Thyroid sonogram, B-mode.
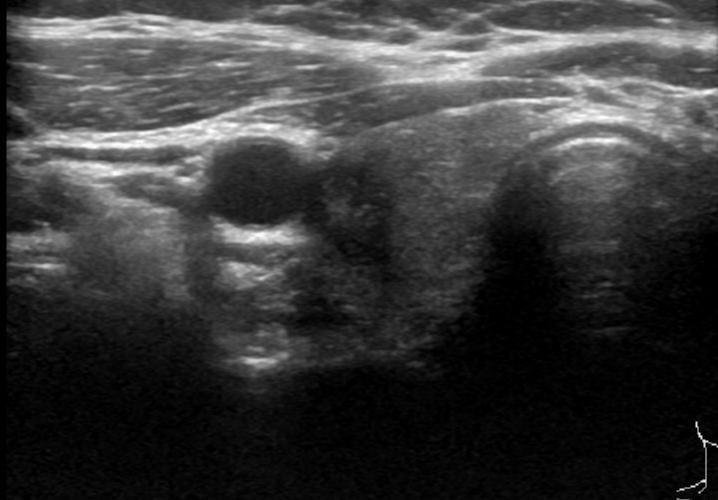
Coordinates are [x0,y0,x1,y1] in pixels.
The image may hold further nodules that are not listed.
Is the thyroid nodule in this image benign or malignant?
Malignant.
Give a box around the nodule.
At [303,131,402,280].